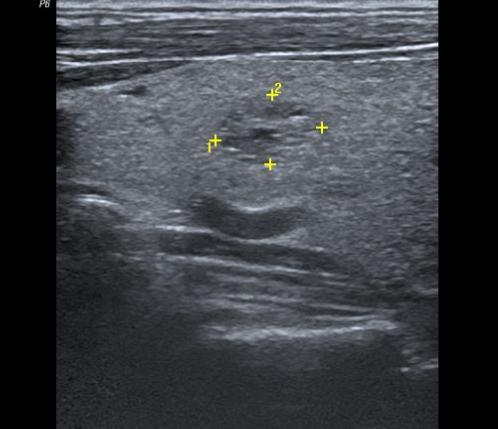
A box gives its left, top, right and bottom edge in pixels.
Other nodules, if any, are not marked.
B-mode ultrasound of the thyroid.
Finding: A nodule lies at [218, 95, 319, 154].
Outcome: Benign.